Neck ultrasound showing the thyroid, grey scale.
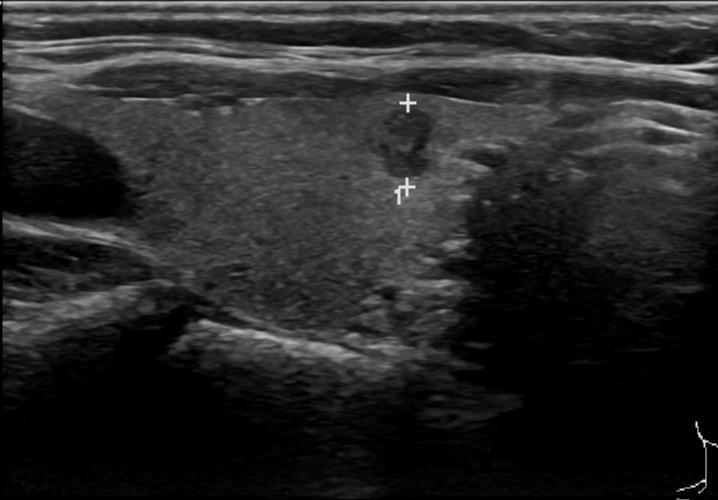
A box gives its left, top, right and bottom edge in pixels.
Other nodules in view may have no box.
A nodule lies at [373, 95, 440, 184]. It was malignant on biopsy.